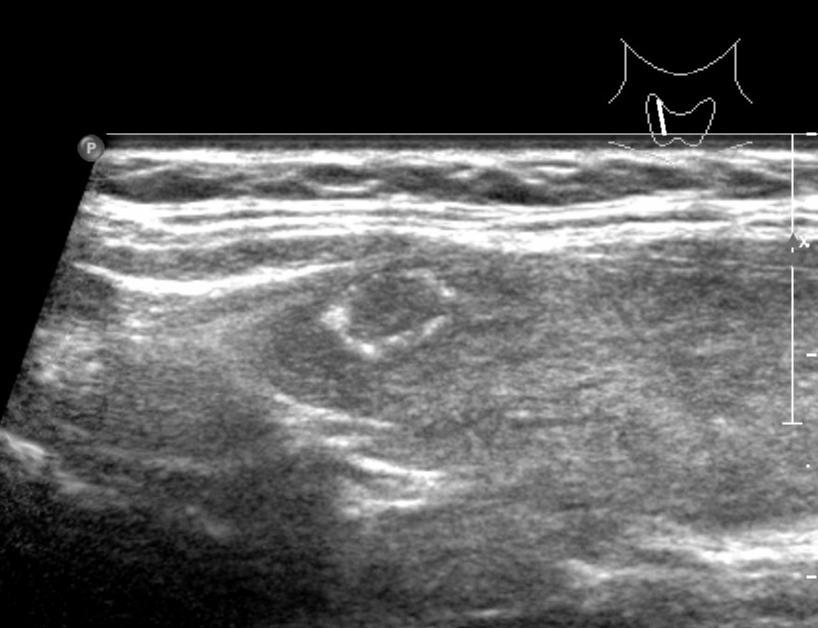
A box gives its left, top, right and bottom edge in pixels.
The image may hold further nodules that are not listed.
Ultrasound of the thyroid gland, two-dimensional grey-scale view.
Nodule: [319, 262, 463, 366]
Biopsy result: malignant